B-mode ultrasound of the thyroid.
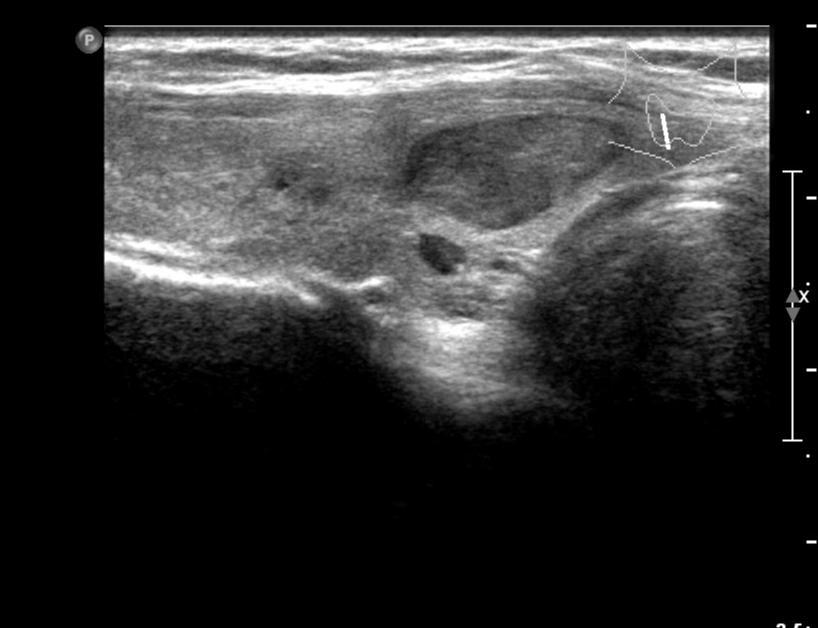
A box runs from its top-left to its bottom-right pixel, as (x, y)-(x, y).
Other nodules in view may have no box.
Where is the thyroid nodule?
The nodule is at (396, 106)-(622, 234).
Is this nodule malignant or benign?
Benign.